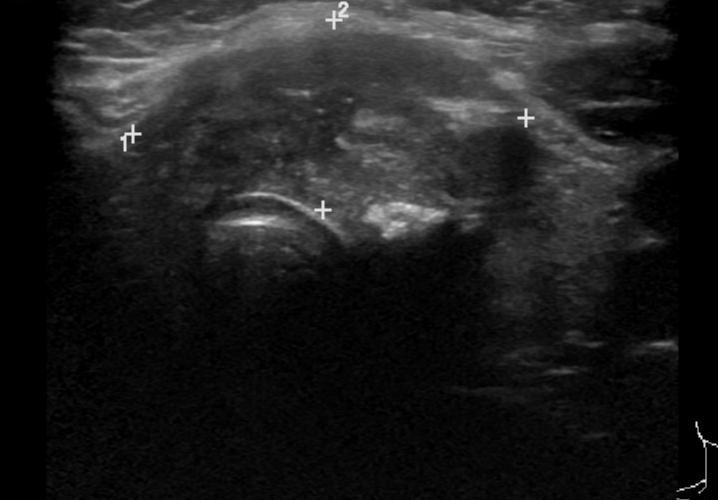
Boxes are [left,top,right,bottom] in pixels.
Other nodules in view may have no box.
Neck ultrasound showing the thyroid, grey scale.
FINDINGS
The nodule is at [119,21,518,247].
BIOPSY
Malignant nodule.